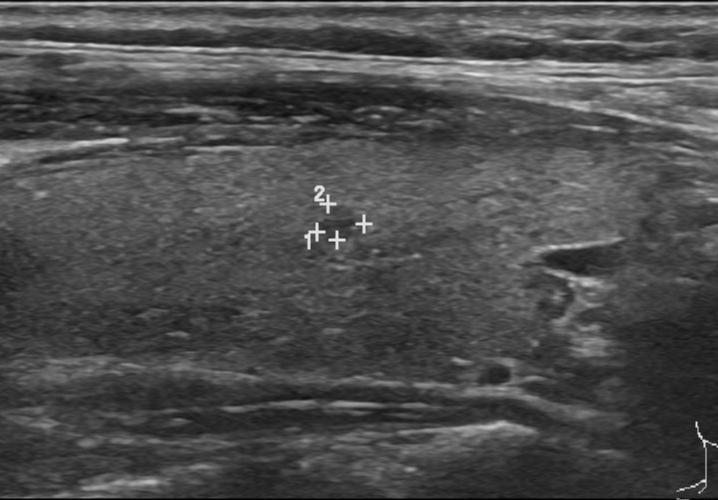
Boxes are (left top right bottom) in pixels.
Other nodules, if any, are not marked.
This is a B-mode ultrasound image of the thyroid gland.
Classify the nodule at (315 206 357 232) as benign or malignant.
Biopsy showed a benign nodule.